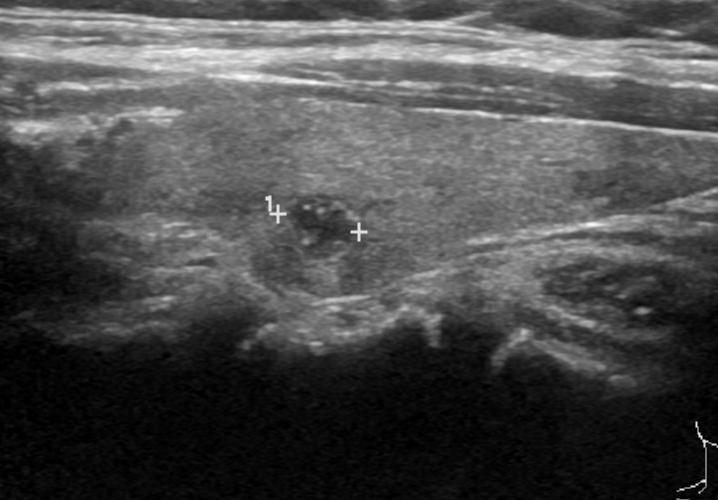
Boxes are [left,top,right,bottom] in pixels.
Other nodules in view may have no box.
Neck ultrasound showing the thyroid, grey scale.
{"nodules": [{"box": [285,184,354,255]}], "biopsy": "malignant"}